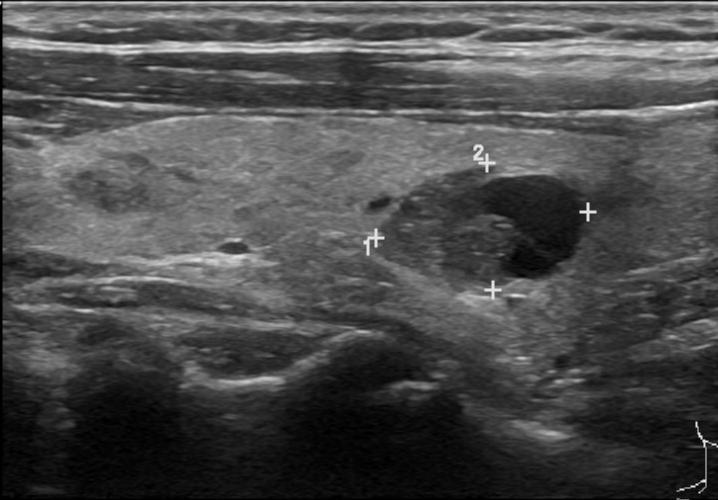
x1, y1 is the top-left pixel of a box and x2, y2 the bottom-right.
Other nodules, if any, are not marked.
This is a B-mode ultrasound image of the thyroid gland.
Findings: A nodule lies at (x1=374 y1=167 x2=593 y2=294). It spans about a third of the image width.
Pathology: Benign.